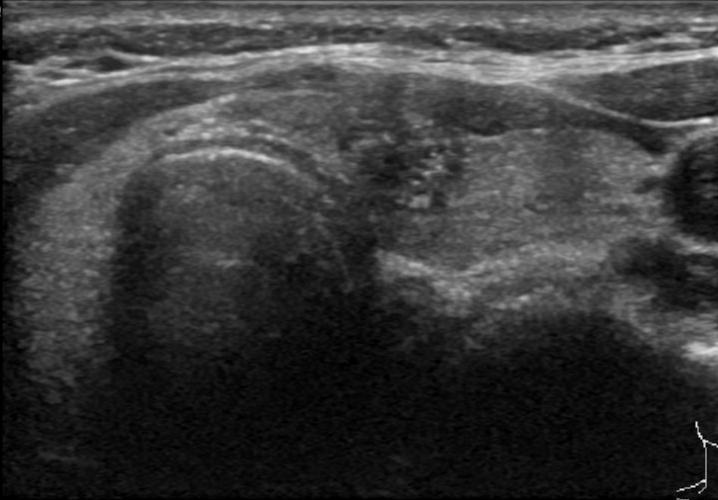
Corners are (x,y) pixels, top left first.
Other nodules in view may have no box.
This is a B-mode ultrasound image of the thyroid gland.
A malignant thyroid nodule, confirmed by biopsy, at (333,102) to (489,219).